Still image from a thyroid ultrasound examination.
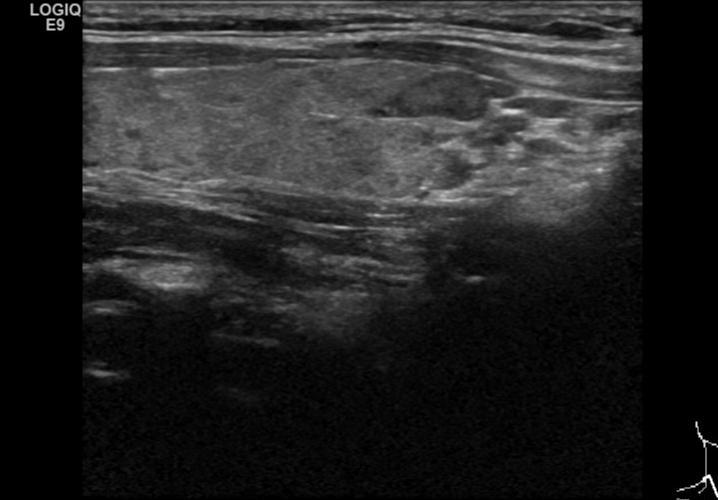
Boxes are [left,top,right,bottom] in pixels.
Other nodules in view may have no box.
Location: [358,58,497,134]
Pathology: benign